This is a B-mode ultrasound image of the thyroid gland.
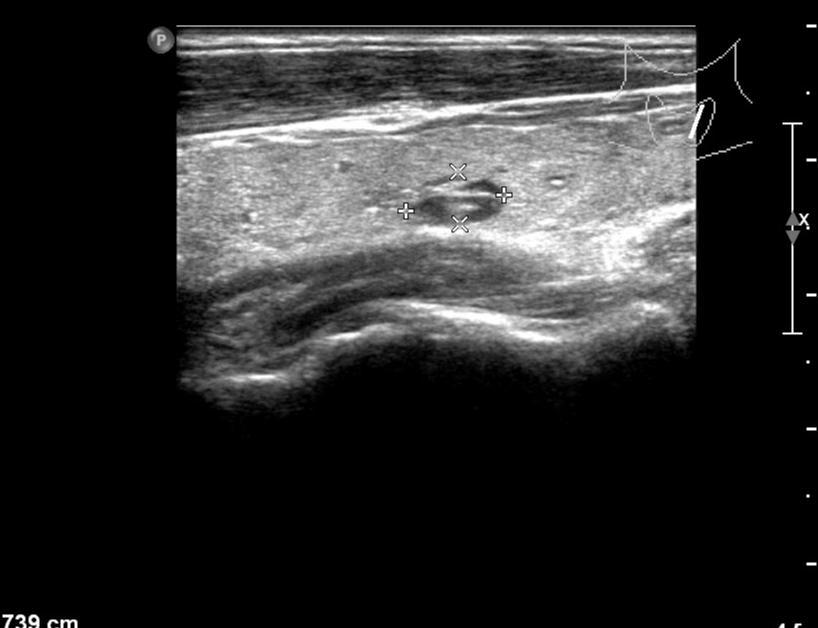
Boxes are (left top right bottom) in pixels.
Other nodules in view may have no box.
A thyroid nodule occupies (404 177 500 225). It spans about an eighth of the image width. Biopsy showed it to be benign.